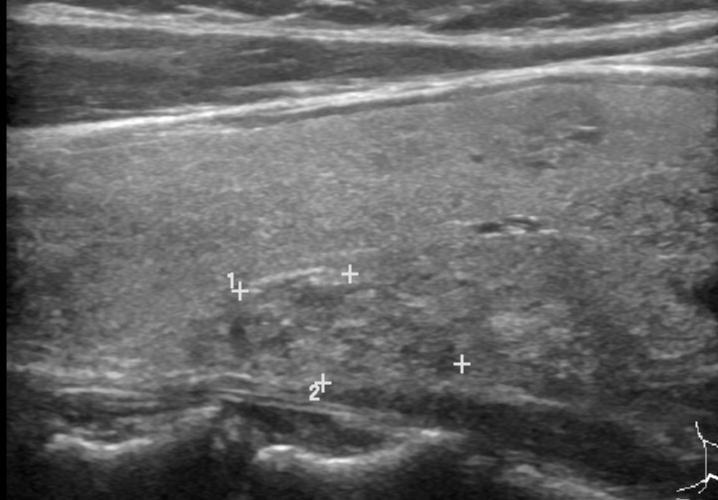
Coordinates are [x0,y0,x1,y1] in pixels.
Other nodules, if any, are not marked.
Thyroid sonogram, B-mode.
Biopsy-proven benign nodule at [231,277,457,386]. Its width is about a third of the image's.